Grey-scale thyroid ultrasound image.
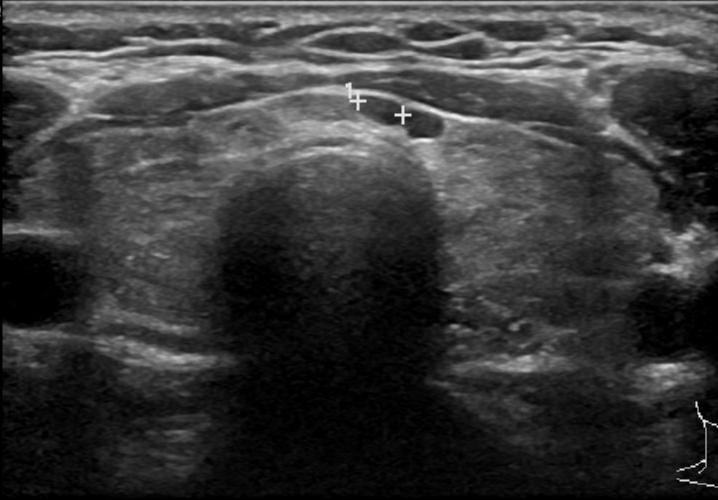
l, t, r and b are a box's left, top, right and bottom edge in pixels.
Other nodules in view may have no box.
A benign thyroid nodule, confirmed by biopsy, at (l=356, t=90, r=400, b=122). Its width is under a tenth of the image's.